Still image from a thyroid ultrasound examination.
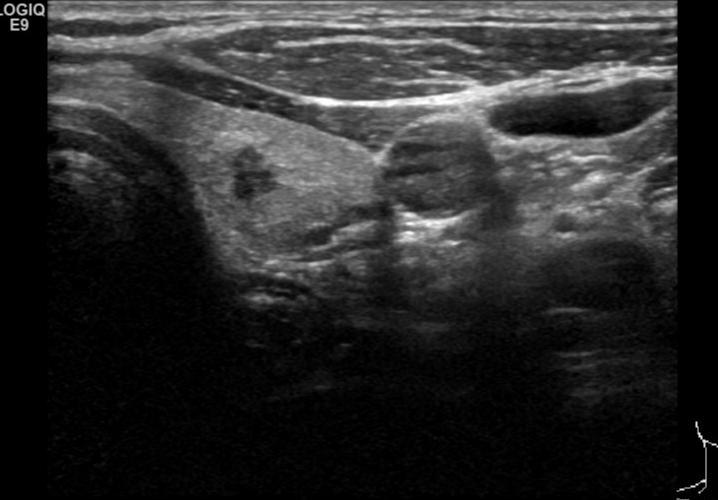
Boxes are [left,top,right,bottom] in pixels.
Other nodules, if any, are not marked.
At [220,137,291,214] there is a thyroid nodule that proved malignant on biopsy.